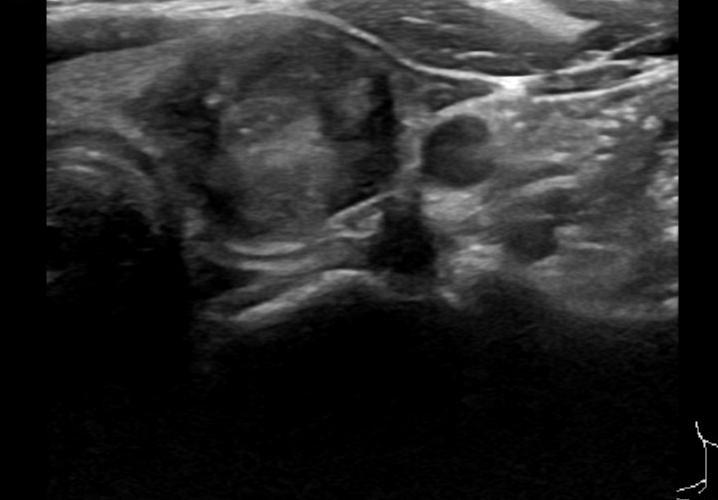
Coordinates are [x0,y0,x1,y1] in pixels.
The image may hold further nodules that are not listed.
Neck ultrasound showing the thyroid, grey scale.
At [123,11,412,247] there is a thyroid nodule that proved malignant on biopsy. It spans about two fifths of the image width.